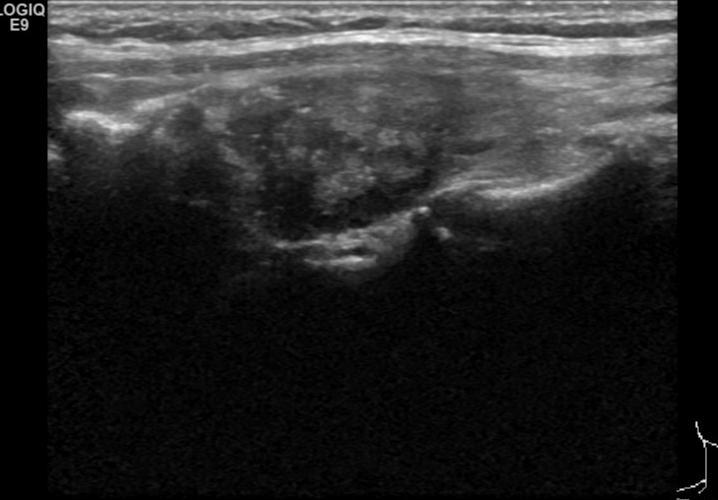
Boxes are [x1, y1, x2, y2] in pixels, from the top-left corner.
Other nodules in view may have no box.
B-mode ultrasound of the thyroid.
FINDINGS
A thyroid nodule occupies [228, 68, 468, 249]. It spans about a third of the image width.
BIOPSY
Malignant nodule.